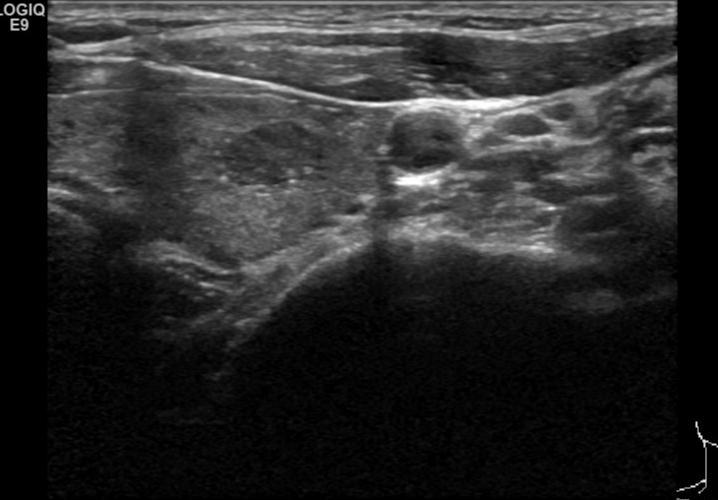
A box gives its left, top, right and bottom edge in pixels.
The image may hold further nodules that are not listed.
This is a B-mode ultrasound image of the thyroid gland.
FINDINGS
A nodule lies at [213, 111, 346, 199].
BIOPSY
Malignant.